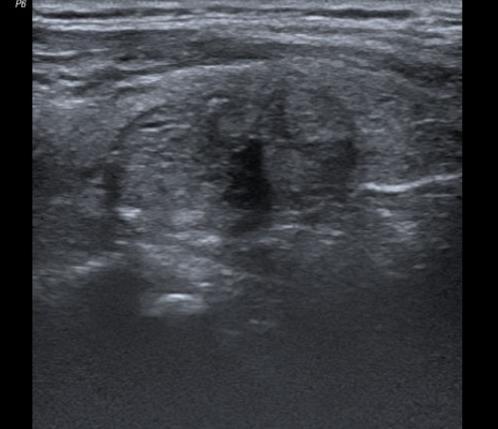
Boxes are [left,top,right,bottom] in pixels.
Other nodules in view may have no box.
Grey-scale thyroid ultrasound image.
Ultrasound: Thyroid nodule at [95,81,369,244]. Its width is about three fifths of the image's.
Biopsy: Malignant.